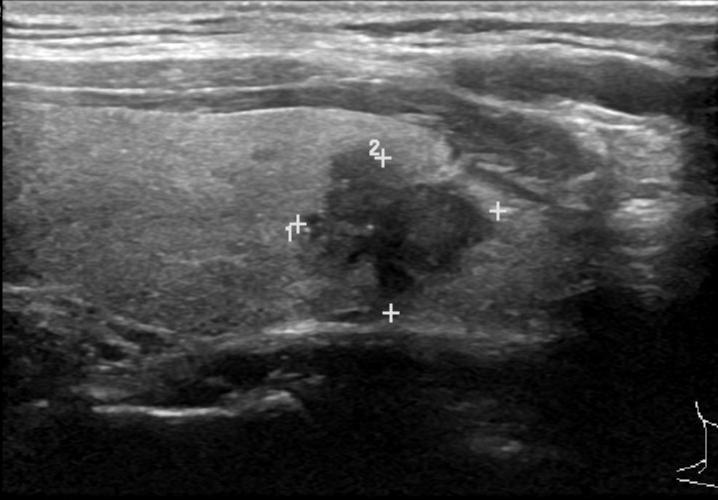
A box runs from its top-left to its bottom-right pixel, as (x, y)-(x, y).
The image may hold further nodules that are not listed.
Neck ultrasound showing the thyroid, grey scale.
Finding: A thyroid nodule occupies (308, 148)-(501, 308).
Outcome: Malignant.